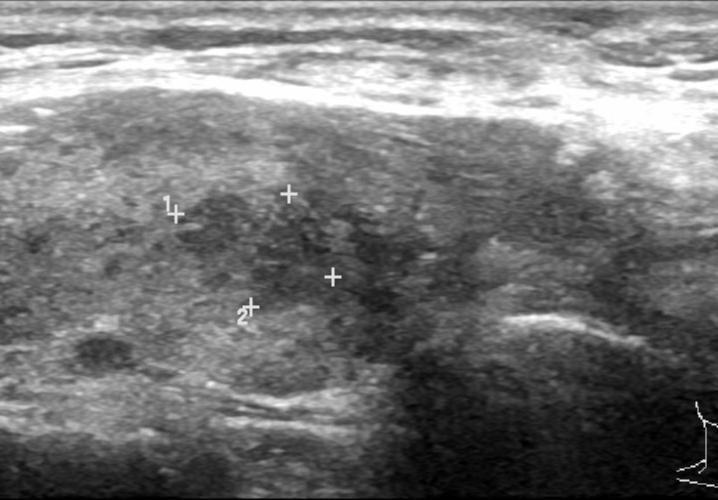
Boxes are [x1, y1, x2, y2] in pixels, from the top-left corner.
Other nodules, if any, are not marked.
This is a B-mode ultrasound image of the thyroid gland.
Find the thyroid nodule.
At [181, 197, 322, 308].
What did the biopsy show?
Malignant on biopsy.